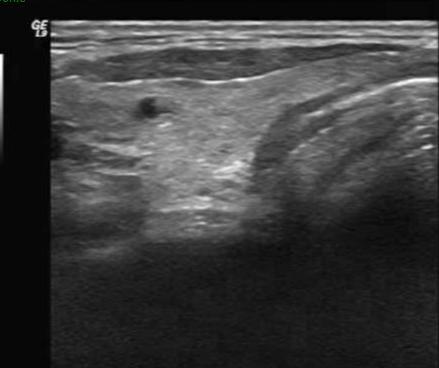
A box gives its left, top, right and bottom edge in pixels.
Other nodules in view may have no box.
Thyroid sonogram, B-mode.
There is a thyroid nodule at [125, 91, 177, 123]. Biopsy confirmed a benign nodule.